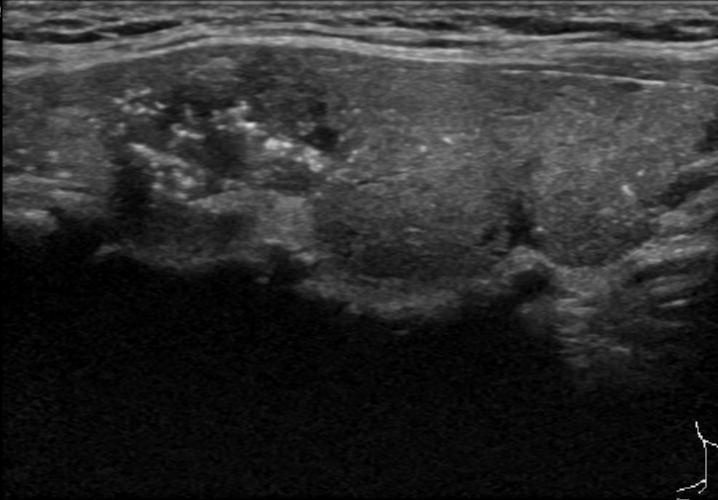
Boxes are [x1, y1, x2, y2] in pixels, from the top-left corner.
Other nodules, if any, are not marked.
Still image from a thyroid ultrasound examination.
{"nodules": [{"box": [92, 46, 376, 206]}], "biopsy": "malignant"}